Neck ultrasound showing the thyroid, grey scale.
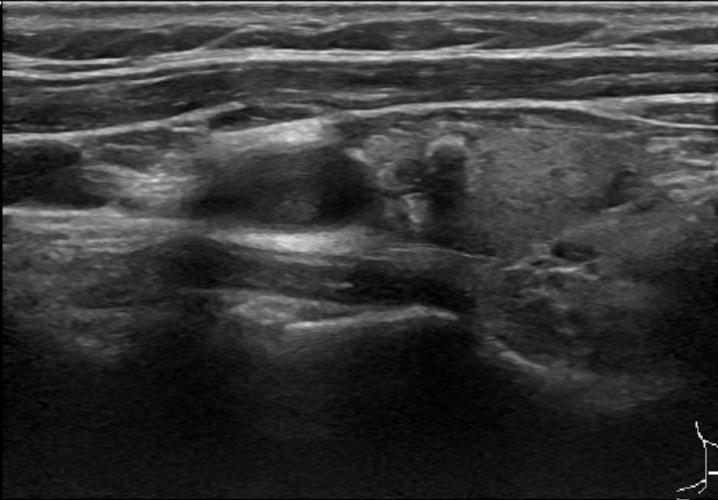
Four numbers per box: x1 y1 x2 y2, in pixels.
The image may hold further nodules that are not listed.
The nodule is at (413 127 484 183). Biopsy confirmed a malignant nodule.